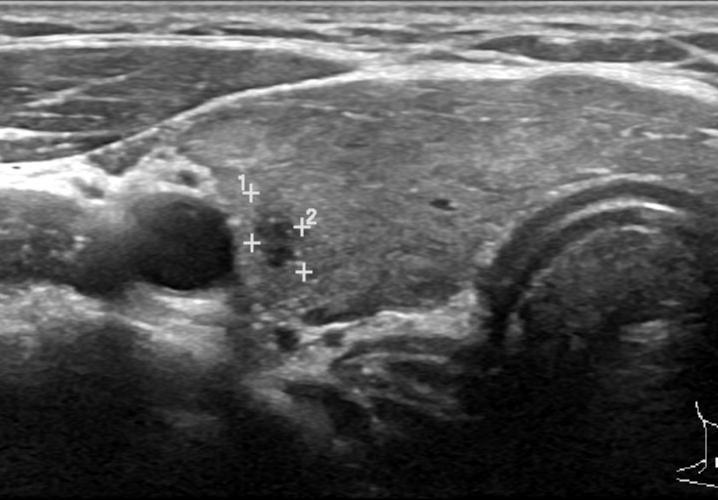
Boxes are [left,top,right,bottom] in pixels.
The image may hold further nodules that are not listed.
This is a B-mode ultrasound image of the thyroid gland.
A malignant thyroid nodule, confirmed by biopsy, at [249,206,297,269]. It spans less than a tenth of the image width.